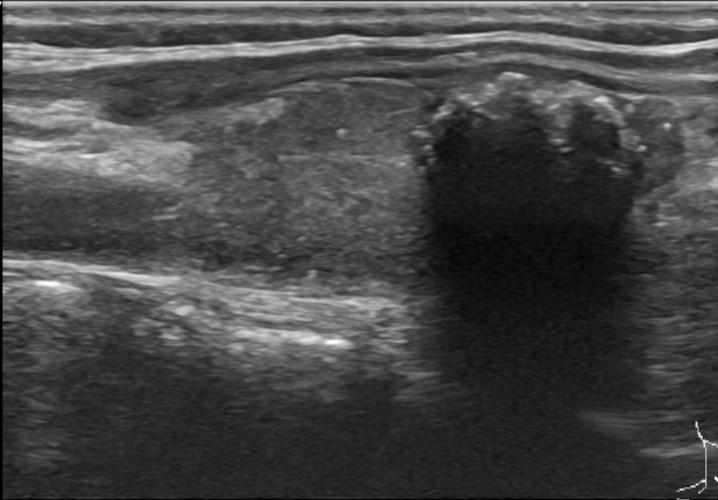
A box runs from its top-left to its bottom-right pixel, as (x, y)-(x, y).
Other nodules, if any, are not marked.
Neck ultrasound showing the thyroid, grey scale.
Finding: Thyroid nodule at (404, 57)-(645, 214).
Outcome: Malignant nodule.